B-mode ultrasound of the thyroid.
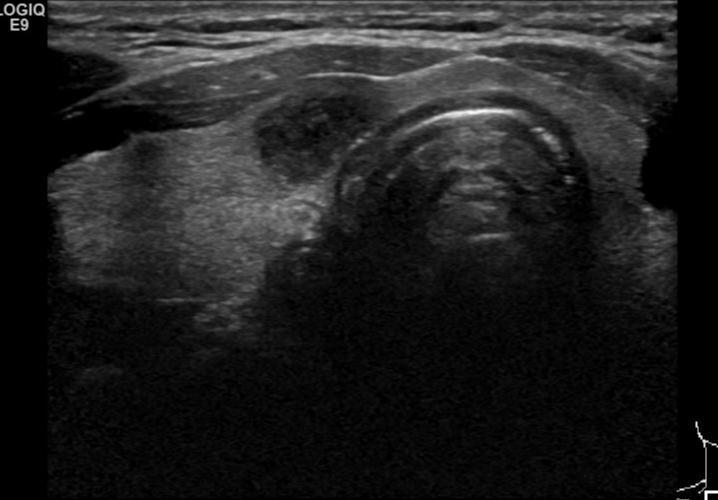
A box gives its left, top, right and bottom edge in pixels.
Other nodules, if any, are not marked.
There is a thyroid nodule at [255, 61, 396, 194]. It spans about a fifth of the image width. Biopsy showed it to be malignant.